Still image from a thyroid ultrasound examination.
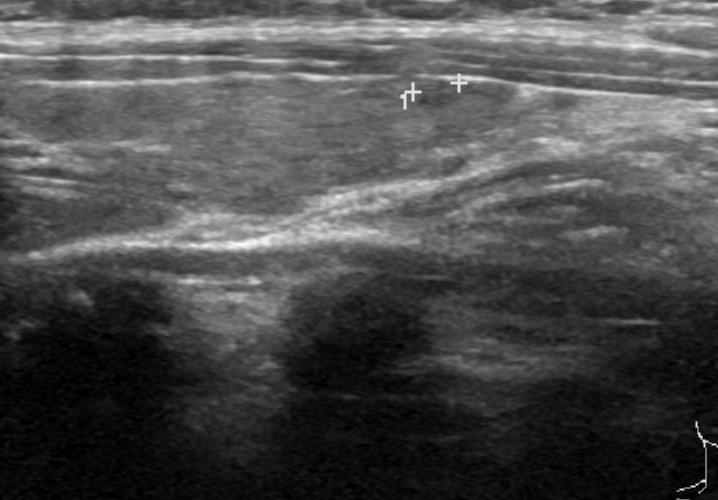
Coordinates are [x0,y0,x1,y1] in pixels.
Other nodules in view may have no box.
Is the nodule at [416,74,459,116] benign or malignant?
It was benign on biopsy.